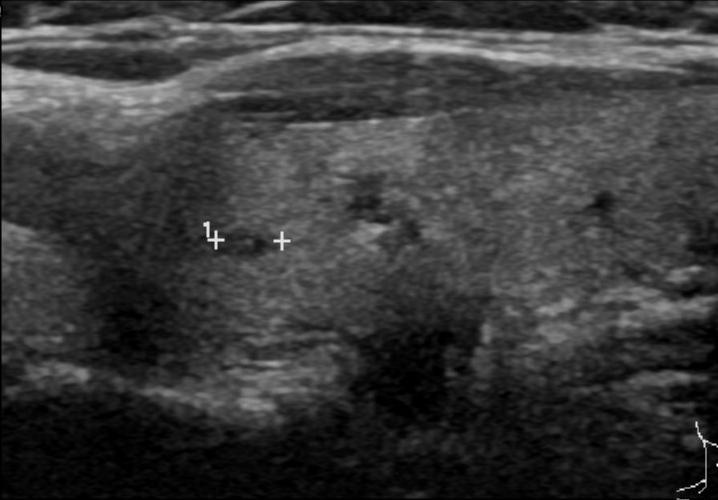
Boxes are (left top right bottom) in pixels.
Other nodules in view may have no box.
Ultrasound of the thyroid gland, two-dimensional grey-scale view.
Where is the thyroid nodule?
(216 223 271 263)
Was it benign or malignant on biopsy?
Benign on biopsy.